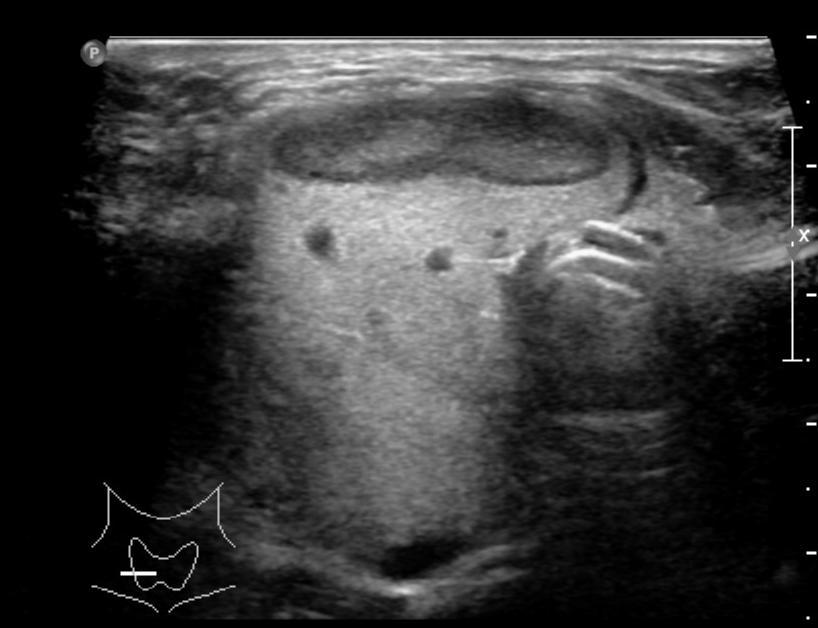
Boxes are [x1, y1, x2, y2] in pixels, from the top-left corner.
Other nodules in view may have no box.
Still image from a thyroid ultrasound examination.
Finding: There is a thyroid nodule at [270, 98, 624, 204].
Outcome: Malignant.